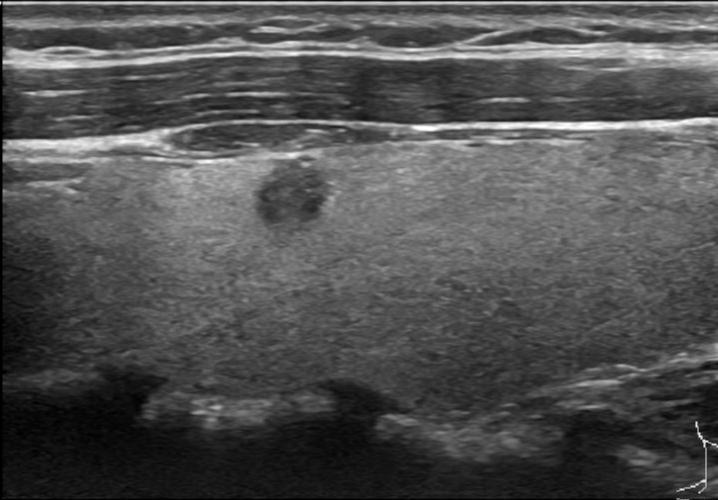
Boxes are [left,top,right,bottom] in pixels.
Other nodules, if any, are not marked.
Still image from a thyroid ultrasound examination.
The nodule is at [239,158,343,233]. Its width is about an eighth of the image's. Biopsy result: malignant.